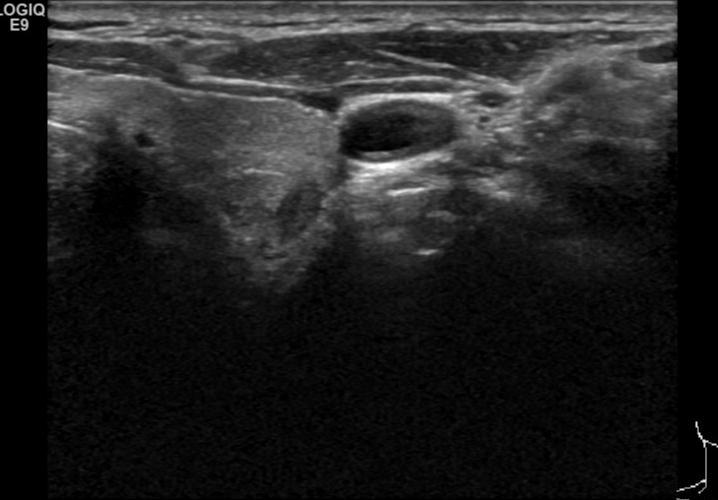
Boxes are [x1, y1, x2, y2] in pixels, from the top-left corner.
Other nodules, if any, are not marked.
This is a B-mode ultrasound image of the thyroid gland.
A thyroid nodule occupies [272, 164, 329, 253]. Its width is under a tenth of the image's. Malignant on biopsy.